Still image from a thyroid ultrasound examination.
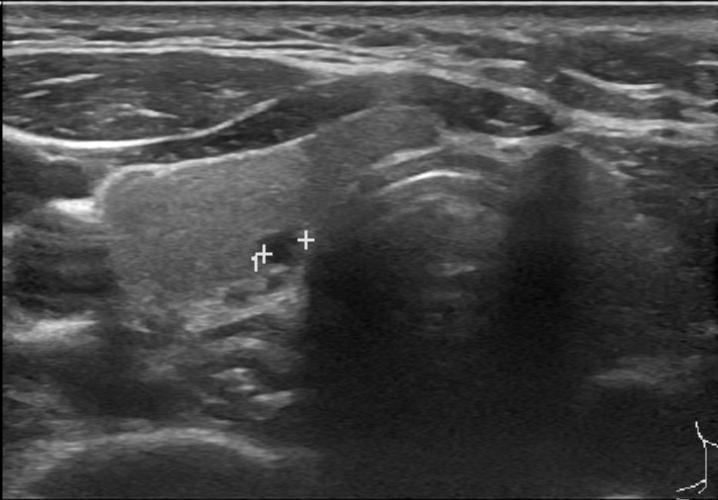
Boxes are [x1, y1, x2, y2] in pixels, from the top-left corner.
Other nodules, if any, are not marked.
FINDINGS
A thyroid nodule is seen at [263, 228, 301, 270].
BIOPSY
Benign nodule.